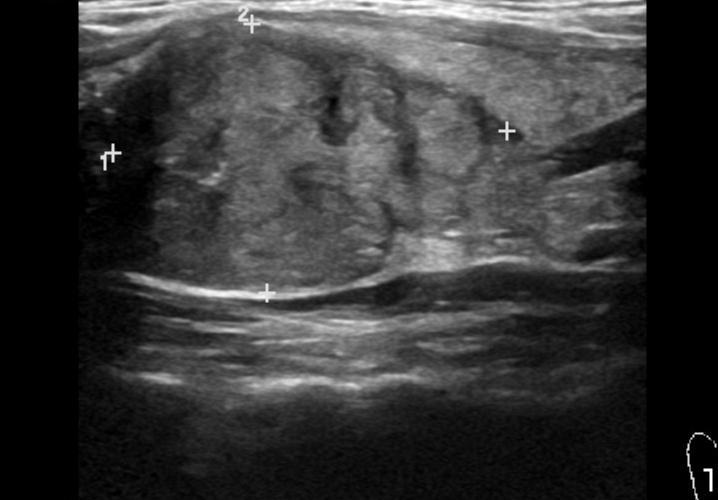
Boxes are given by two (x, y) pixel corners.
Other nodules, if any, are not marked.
Neck ultrasound showing the thyroid, grey scale.
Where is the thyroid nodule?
(112, 25)-(501, 303)
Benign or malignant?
Malignant.